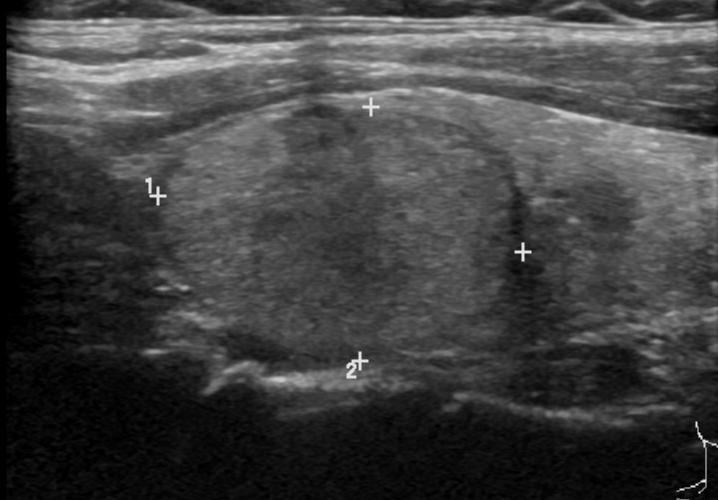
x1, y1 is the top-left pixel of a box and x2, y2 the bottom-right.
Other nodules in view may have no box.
Neck ultrasound showing the thyroid, grey scale.
Nodule: (x1=156 y1=101 x2=531 y2=364)
Biopsy result: benign